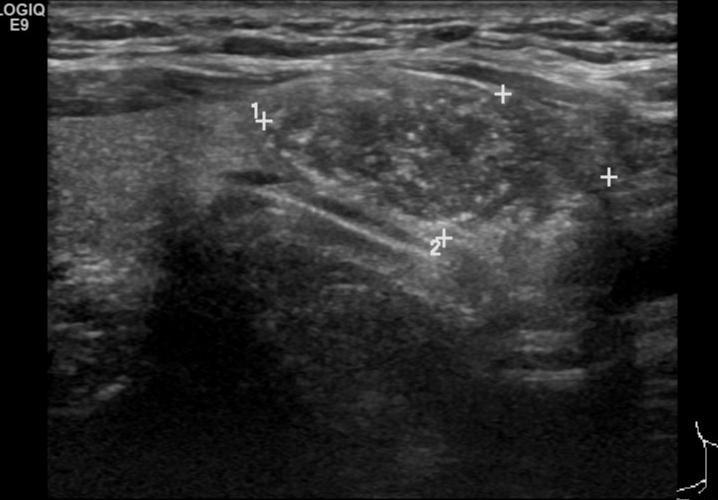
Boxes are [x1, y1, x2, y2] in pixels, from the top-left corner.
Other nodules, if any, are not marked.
Ultrasound of the thyroid gland, two-dimensional grey-scale view.
nodule box: [275, 74, 603, 234]
biopsy: malignant